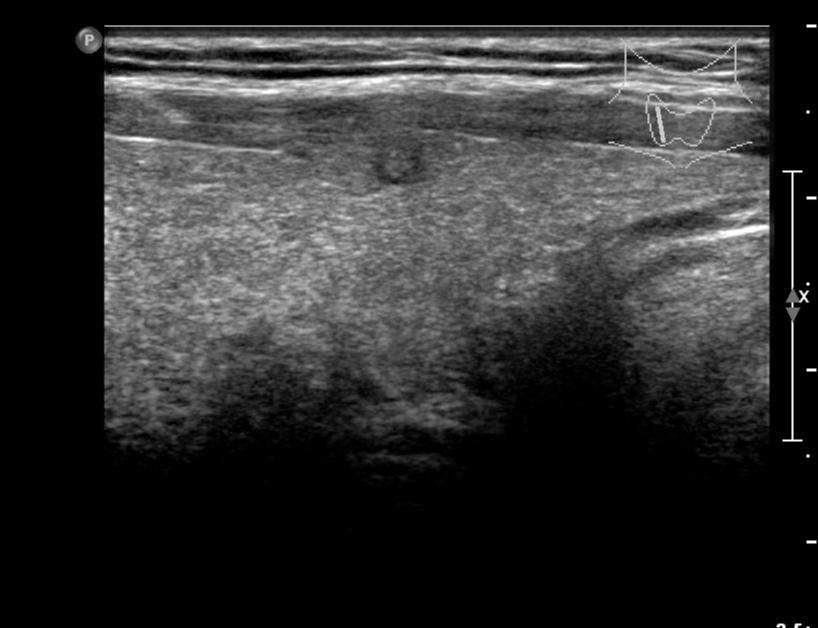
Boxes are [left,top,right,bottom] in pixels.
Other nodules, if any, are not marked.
This is a B-mode ultrasound image of the thyroid gland.
{"nodules": [{"box": [359,136,426,188]}], "biopsy": "malignant"}